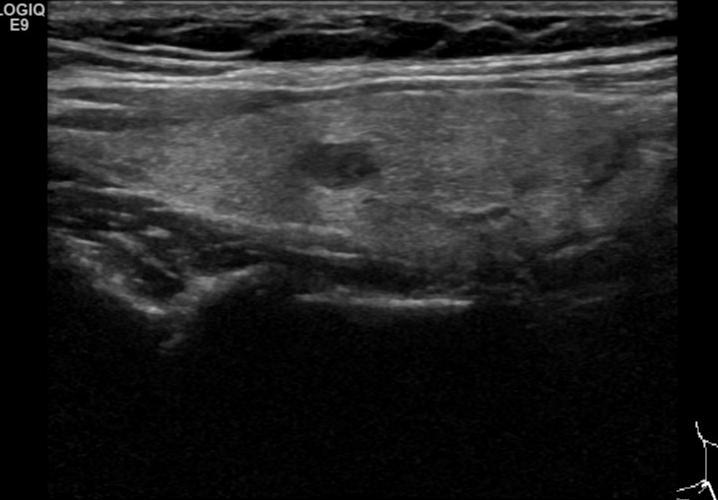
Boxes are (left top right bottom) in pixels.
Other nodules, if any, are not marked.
Still image from a thyroid ultrasound examination.
Biopsy result: benign
Nodule: (284 133 389 194)